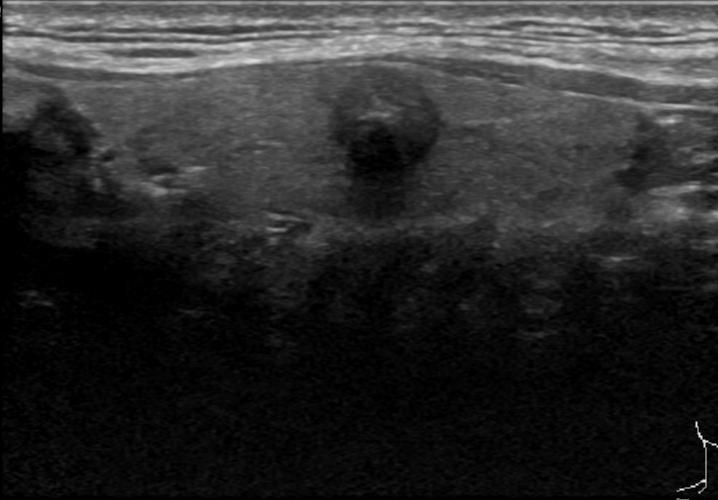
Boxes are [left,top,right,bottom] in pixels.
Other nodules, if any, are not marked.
Grey-scale thyroid ultrasound image.
A thyroid nodule is seen at [320,62,450,190]. Biopsy result: malignant.